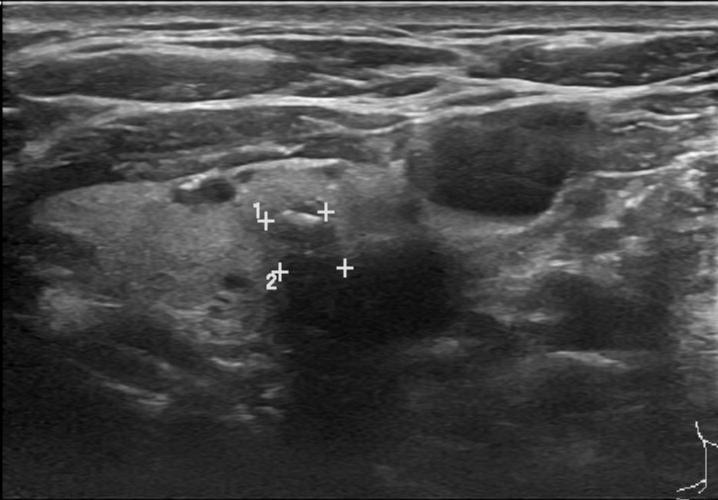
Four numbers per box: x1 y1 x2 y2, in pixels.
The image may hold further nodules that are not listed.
B-mode thyroid ultrasound.
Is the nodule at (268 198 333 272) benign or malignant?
Biopsy showed a malignant nodule.